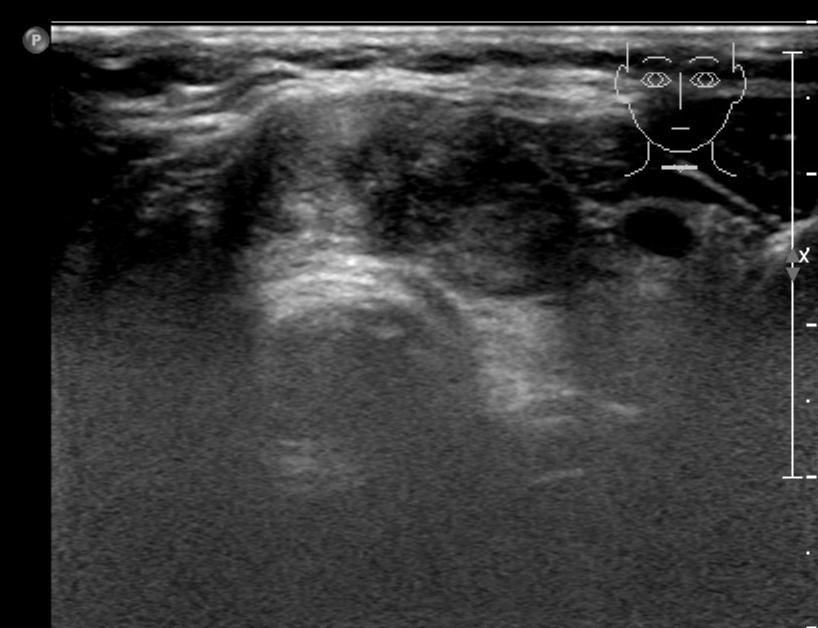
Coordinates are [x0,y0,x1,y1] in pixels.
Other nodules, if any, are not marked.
This is a B-mode ultrasound image of the thyroid gland.
Biopsy-proven malignant nodule at [228,78,600,306].